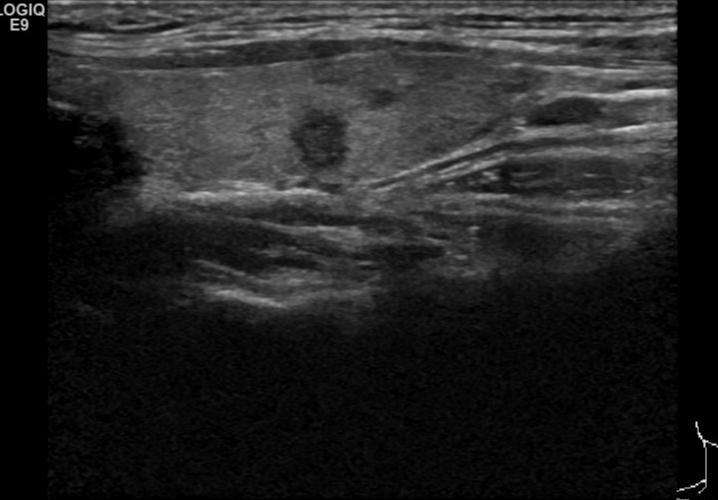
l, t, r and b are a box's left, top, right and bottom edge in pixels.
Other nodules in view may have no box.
Thyroid sonogram, B-mode.
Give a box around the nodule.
At (l=284, t=100, r=367, b=178).
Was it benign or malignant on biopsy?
It was benign on biopsy.